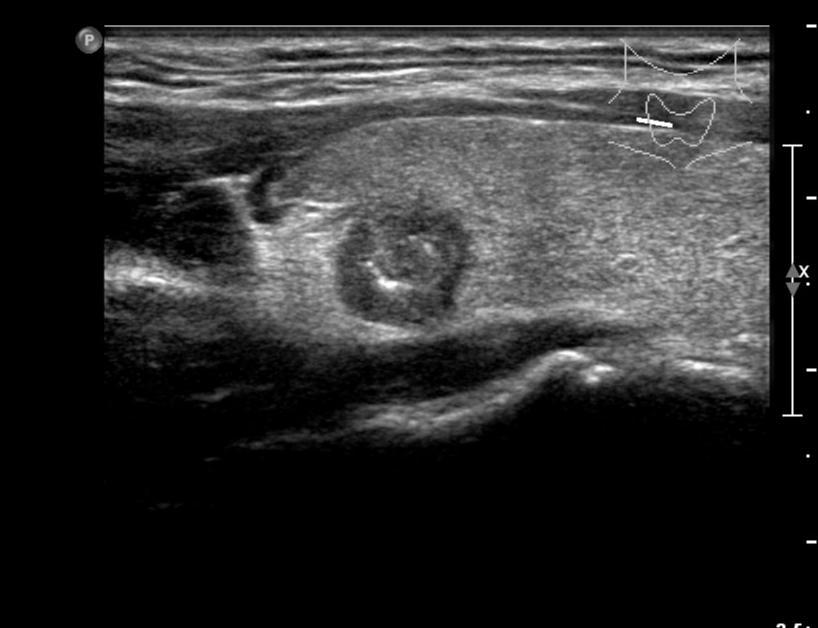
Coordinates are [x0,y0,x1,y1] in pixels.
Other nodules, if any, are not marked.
B-mode ultrasound of the thyroid.
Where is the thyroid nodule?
[333,183,480,338]
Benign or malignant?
It was malignant on biopsy.